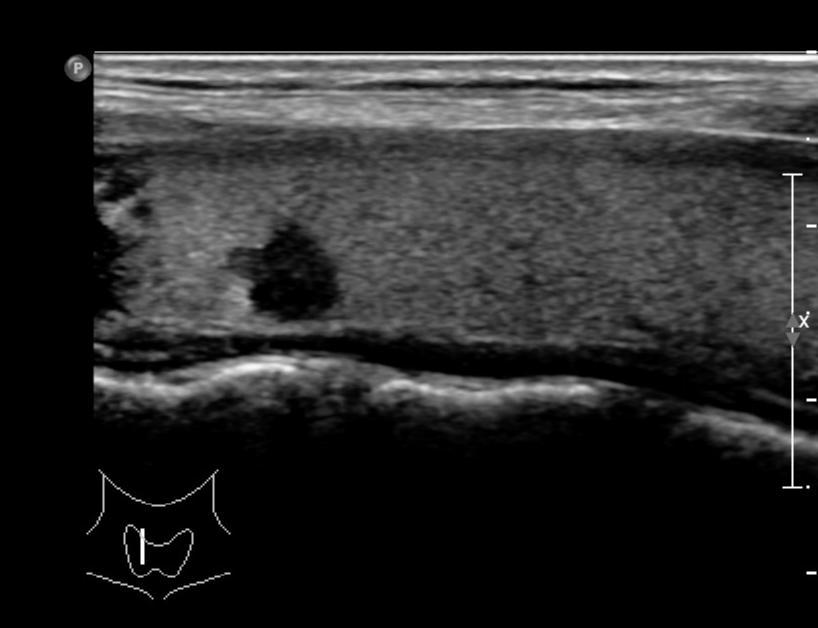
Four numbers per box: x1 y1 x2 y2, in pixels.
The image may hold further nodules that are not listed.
Grey-scale thyroid ultrasound image.
biopsy: malignant
nodule box: (225 211 348 332)